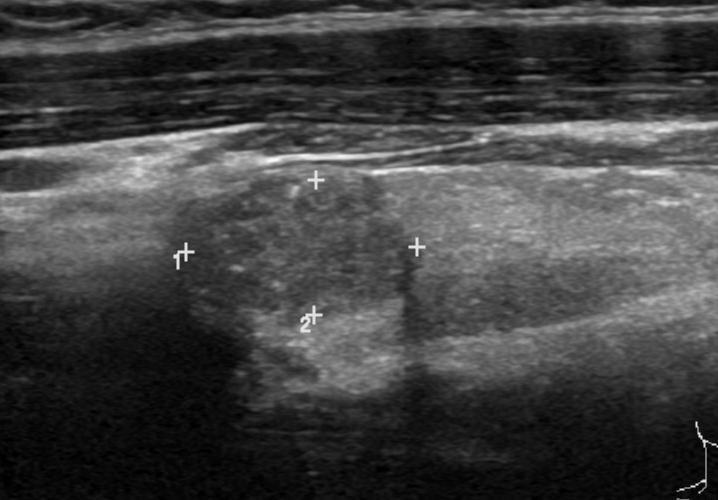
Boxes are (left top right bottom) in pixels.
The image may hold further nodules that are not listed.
B-mode ultrasound of the thyroid.
Nodule: (185 180 416 317)
Biopsy result: malignant